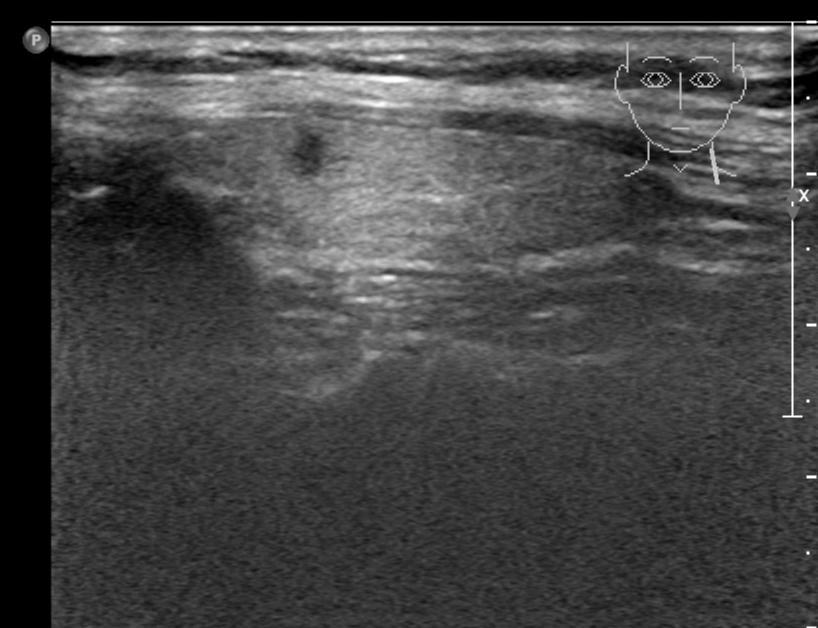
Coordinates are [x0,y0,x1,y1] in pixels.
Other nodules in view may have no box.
Still image from a thyroid ultrasound examination.
{"nodules": [{"box": [281,116,337,190]}], "biopsy": "malignant"}